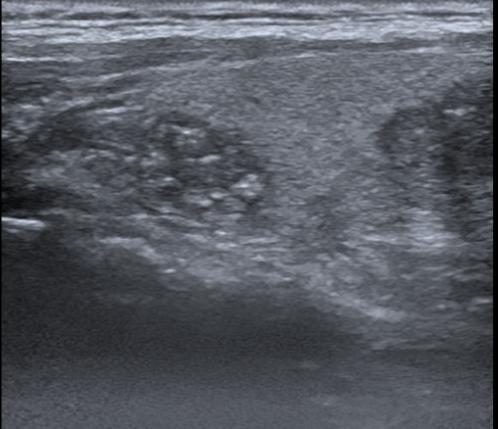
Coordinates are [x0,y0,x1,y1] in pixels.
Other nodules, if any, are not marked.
This is a B-mode ultrasound image of the thyroid gland.
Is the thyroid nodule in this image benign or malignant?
Malignant on biopsy.
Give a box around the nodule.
At [131,105,277,237].